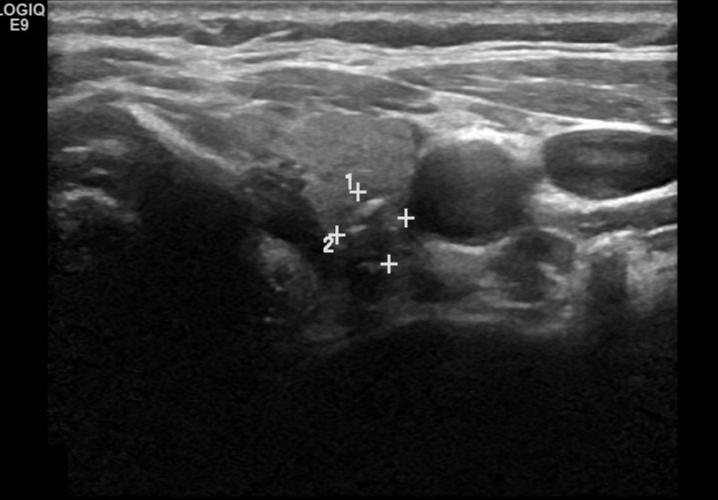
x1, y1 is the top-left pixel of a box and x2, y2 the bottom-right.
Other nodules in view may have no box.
Still image from a thyroid ultrasound examination.
A thyroid nodule occupies (x1=343 y1=196 x2=398 y2=257). The biopsy-confirmed diagnosis is benign.